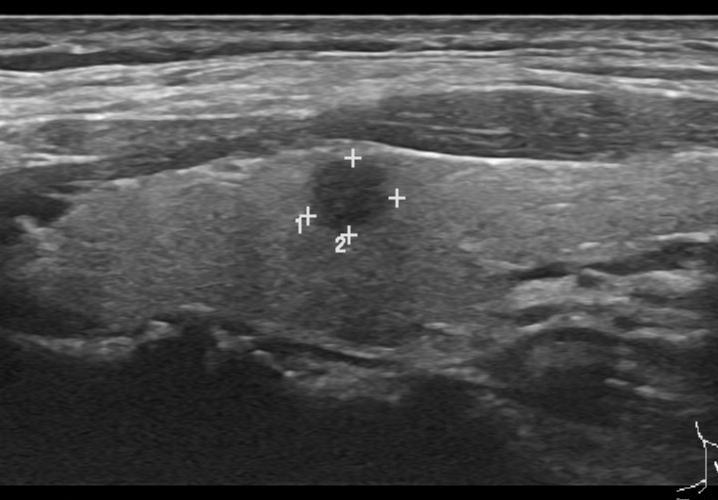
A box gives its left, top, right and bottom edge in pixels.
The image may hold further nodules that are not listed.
Neck ultrasound showing the thyroid, grey scale.
{"nodules": [{"box": [306, 155, 390, 235]}], "biopsy": "malignant"}